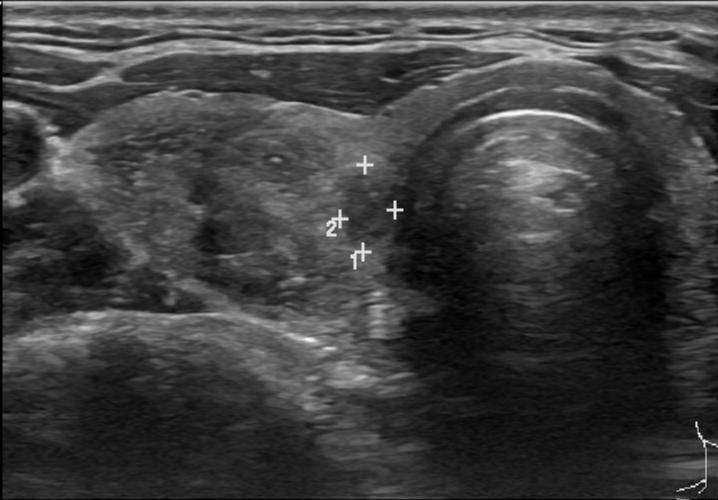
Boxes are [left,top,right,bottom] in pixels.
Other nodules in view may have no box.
Still image from a thyroid ultrasound examination.
Ultrasound: A nodule lies at [336,165,397,253].
Biopsy: Malignant.